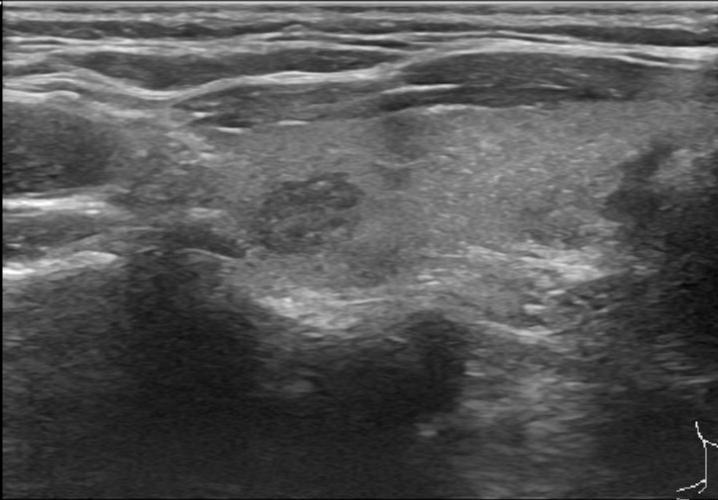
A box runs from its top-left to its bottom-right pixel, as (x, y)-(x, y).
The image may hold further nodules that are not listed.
B-mode ultrasound of the thyroid.
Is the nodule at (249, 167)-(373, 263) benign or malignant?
Malignant on biopsy.